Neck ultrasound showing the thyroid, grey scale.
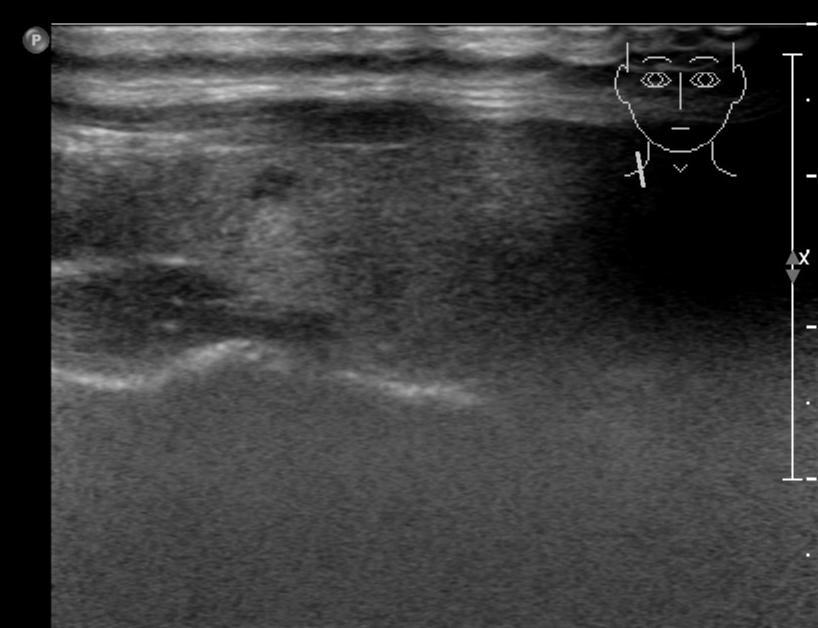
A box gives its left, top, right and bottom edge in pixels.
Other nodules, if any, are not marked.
{"nodules": [{"box": [245, 159, 307, 214]}], "biopsy": "benign"}